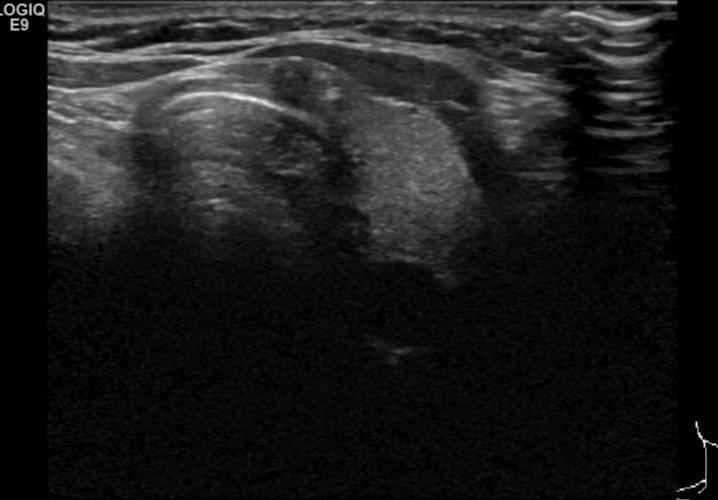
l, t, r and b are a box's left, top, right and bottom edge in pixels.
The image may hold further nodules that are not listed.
Neck ultrasound showing the thyroid, grey scale.
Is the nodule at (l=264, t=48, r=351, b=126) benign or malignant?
Malignant on biopsy.